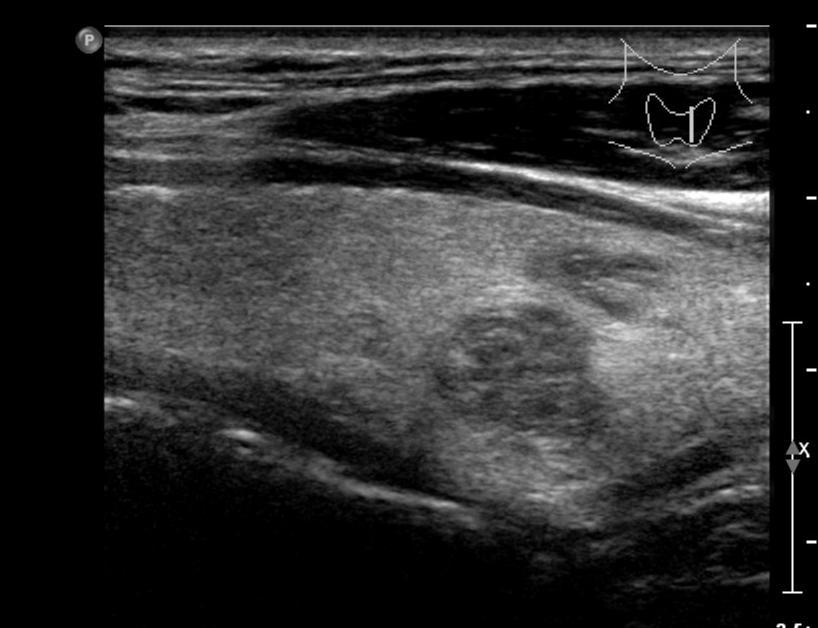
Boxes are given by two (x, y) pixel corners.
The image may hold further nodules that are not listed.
Ultrasound of the thyroid gland, two-dimensional grey-scale view.
Benign nodule (biopsy-confirmed): (423, 286)-(613, 449). Its width is about a quarter of the image's.